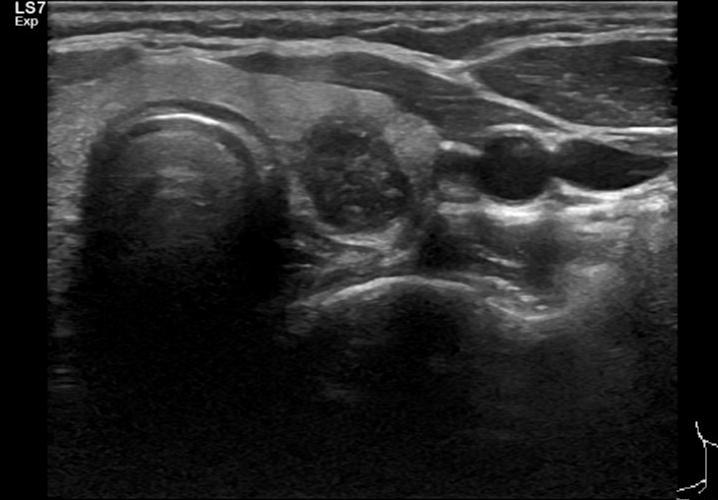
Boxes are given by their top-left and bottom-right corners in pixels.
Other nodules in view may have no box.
Ultrasound of the thyroid gland, two-dimensional grey-scale view.
Findings: A thyroid nodule is seen at (288,99) to (418,236). Its width is about a sixth of the image's.
Pathology: Malignant.